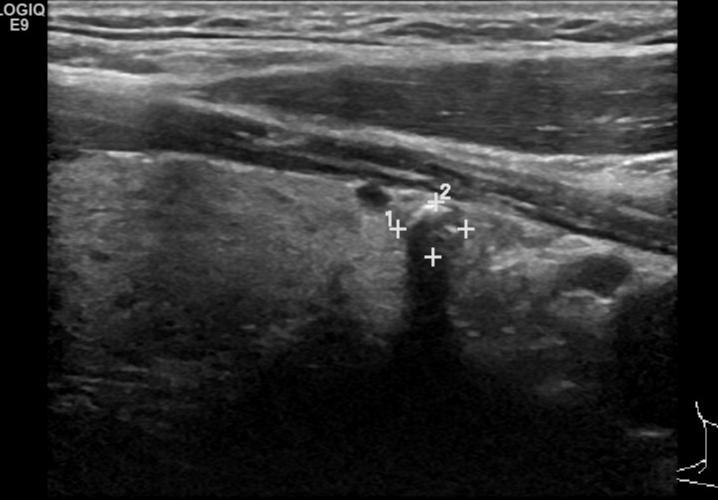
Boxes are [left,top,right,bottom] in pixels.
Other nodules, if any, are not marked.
Grey-scale thyroid ultrasound image.
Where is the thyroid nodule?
The nodule is at [405,201,461,249].
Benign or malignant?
Biopsy showed a malignant nodule.